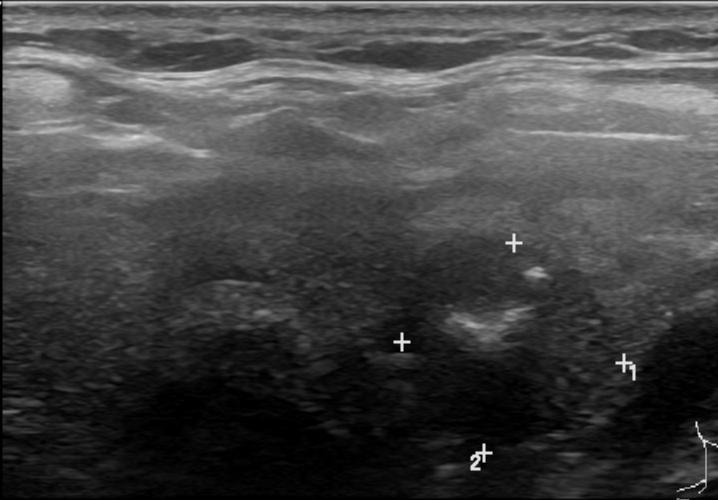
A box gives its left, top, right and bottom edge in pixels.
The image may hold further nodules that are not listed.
Ultrasound of the thyroid gland, two-dimensional grey-scale view.
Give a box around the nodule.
[409, 232, 623, 448]
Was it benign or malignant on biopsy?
Malignant on biopsy.